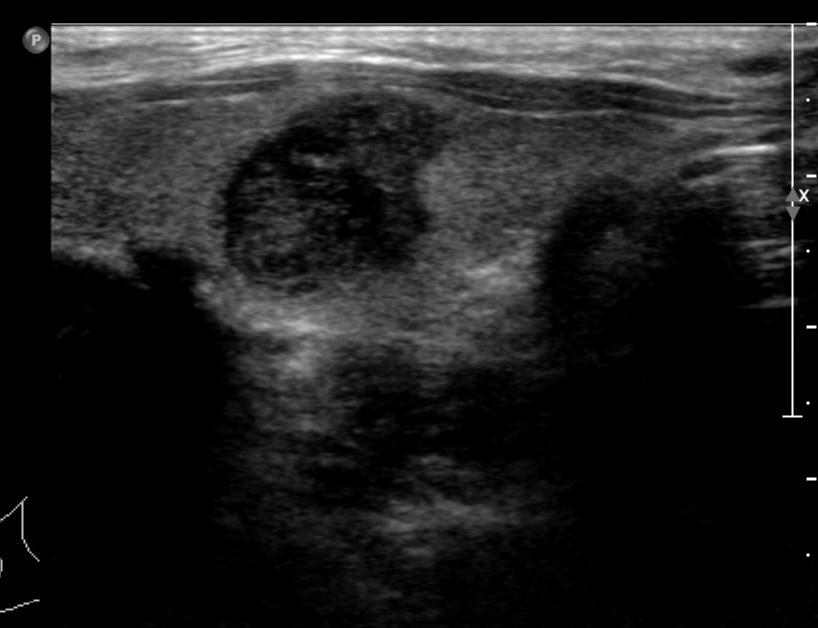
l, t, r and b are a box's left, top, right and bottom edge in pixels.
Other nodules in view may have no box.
This is a B-mode ultrasound image of the thyroid gland.
Pathology: malignant
Location: (l=206, t=77, r=463, b=303)